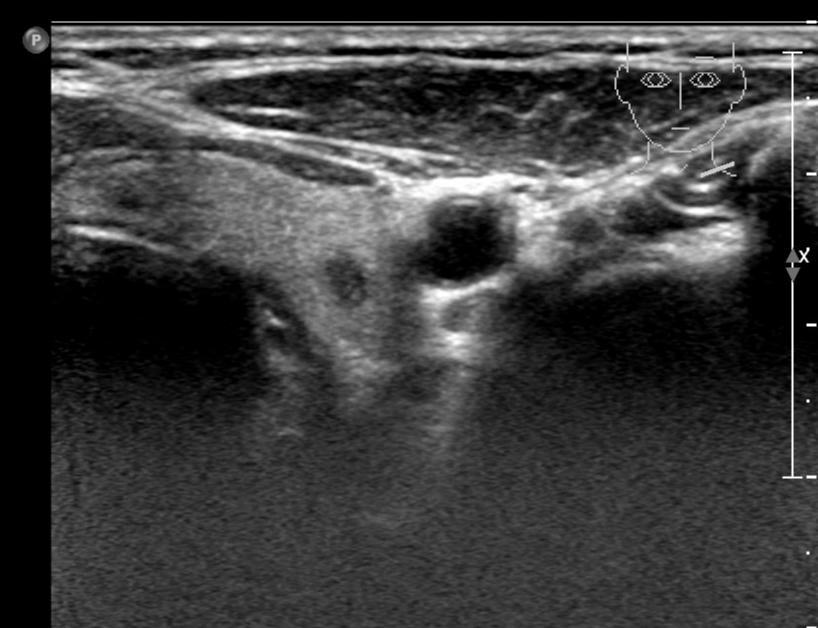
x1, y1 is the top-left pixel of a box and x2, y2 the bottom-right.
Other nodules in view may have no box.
Neck ultrasound showing the thyroid, grey scale.
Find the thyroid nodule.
At (x1=319 y1=241 x2=381 y2=309).
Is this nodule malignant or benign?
Malignant on biopsy.